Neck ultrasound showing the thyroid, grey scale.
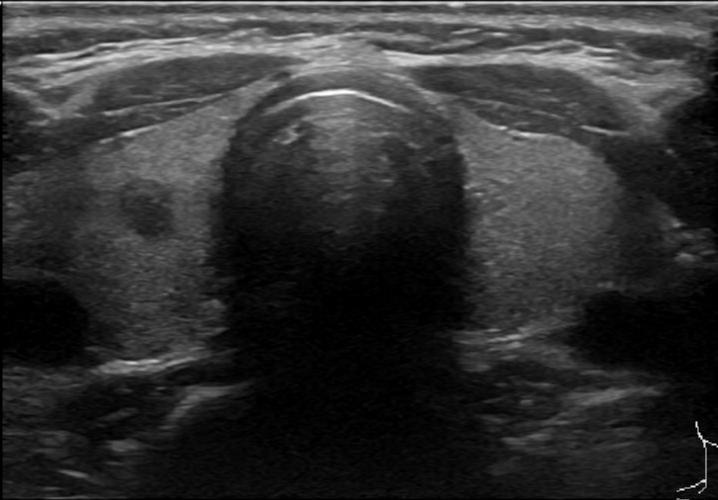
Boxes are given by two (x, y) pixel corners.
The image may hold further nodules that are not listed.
Nodule: (110, 167)-(177, 246)
Biopsy result: malignant